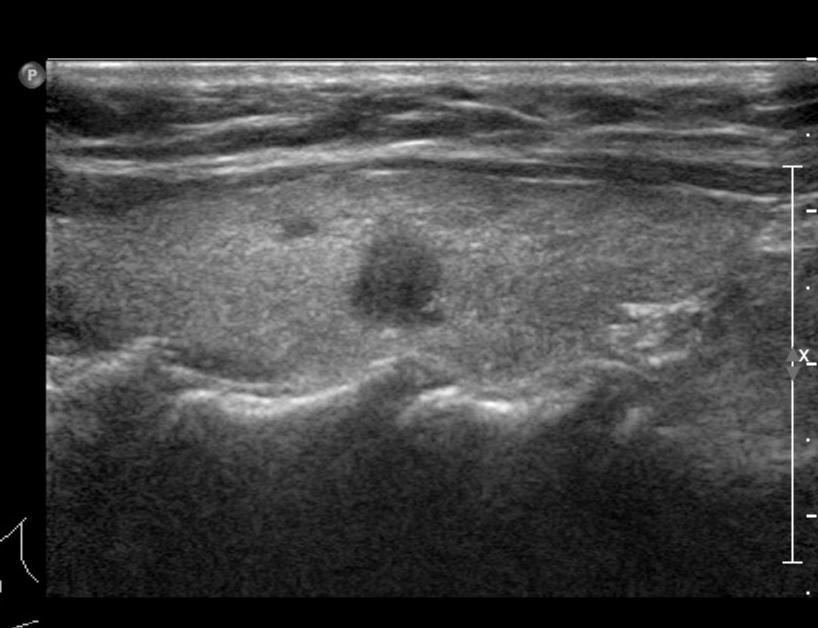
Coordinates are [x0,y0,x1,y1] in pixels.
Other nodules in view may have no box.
Thyroid sonogram, B-mode.
Thyroid nodule at [344,206,452,336]. Biopsy result: malignant.